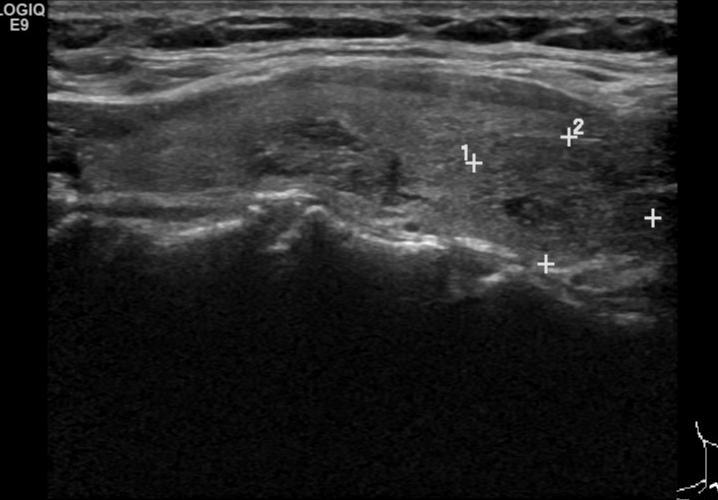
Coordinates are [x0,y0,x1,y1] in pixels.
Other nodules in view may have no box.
B-mode ultrasound of the thyroid.
At [478,138,648,258] there is a thyroid nodule that proved benign on biopsy.